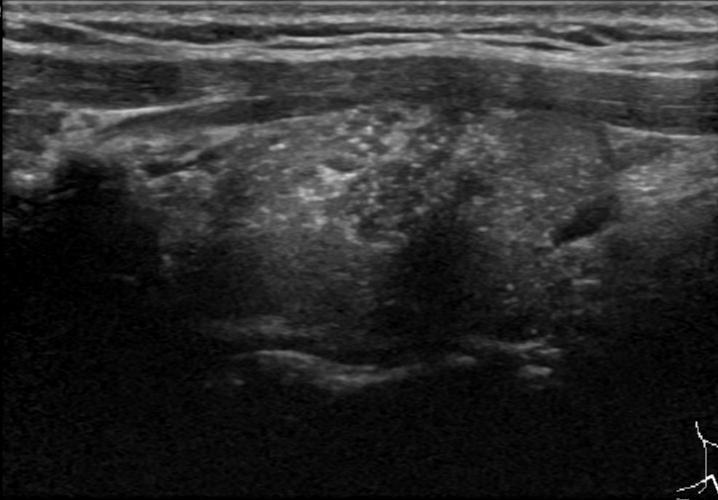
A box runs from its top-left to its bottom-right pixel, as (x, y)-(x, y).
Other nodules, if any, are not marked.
B-mode ultrasound of the thyroid.
The nodule is at (283, 100)-(519, 252). Its width is about a third of the image's. Biopsy showed it to be malignant.